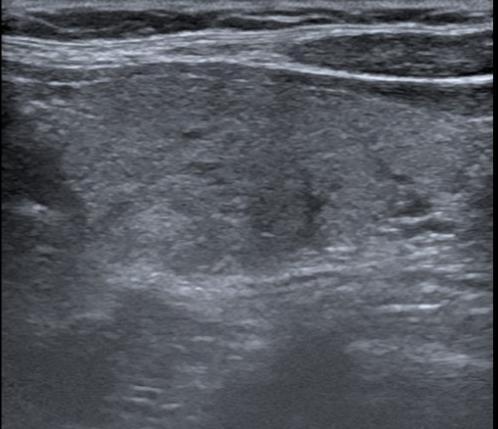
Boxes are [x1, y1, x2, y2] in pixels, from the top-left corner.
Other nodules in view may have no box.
Ultrasound of the thyroid gland, two-dimensional grey-scale view.
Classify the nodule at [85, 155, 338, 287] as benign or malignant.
Benign.